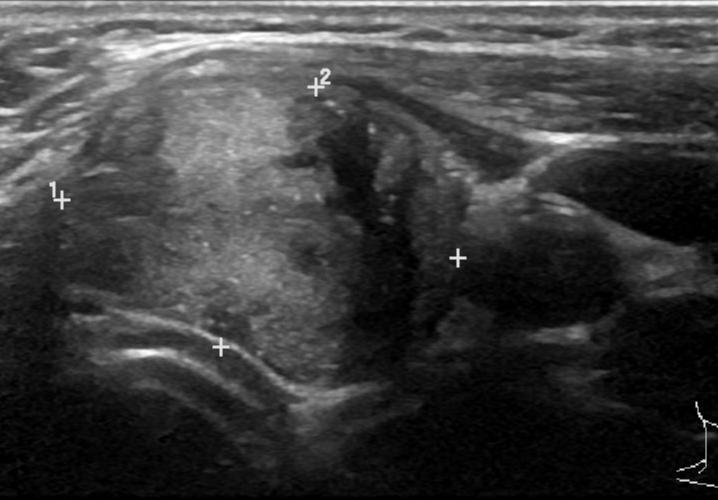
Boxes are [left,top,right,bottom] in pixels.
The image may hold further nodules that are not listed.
Grey-scale thyroid ultrasound image.
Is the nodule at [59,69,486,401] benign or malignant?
Biopsy showed a malignant nodule.